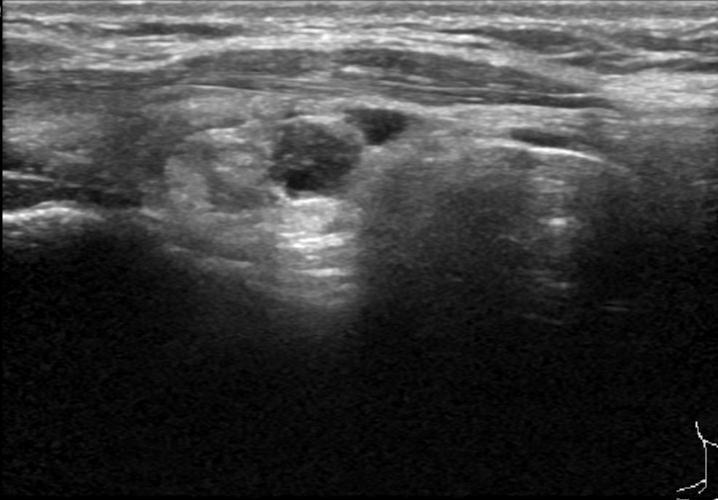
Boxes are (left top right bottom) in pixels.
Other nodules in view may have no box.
B-mode thyroid ultrasound.
A thyroid nodule occupies (256 102 384 203). Biopsy confirmed a malignant nodule.